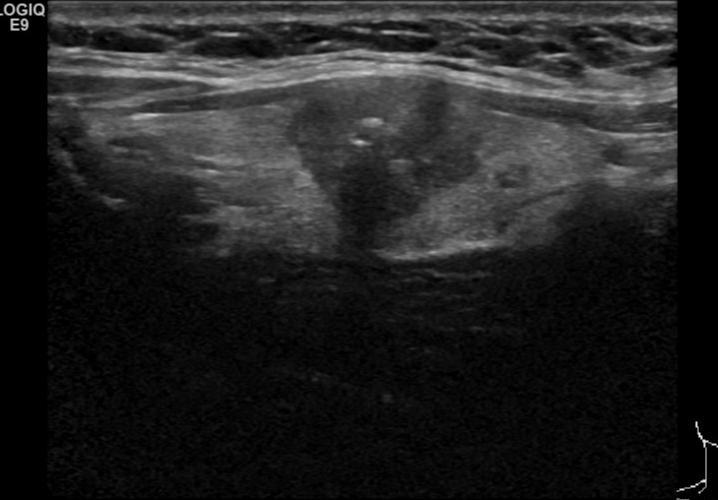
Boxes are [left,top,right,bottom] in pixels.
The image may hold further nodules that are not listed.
Thyroid sonogram, B-mode.
{"nodules": [{"box": [288,79,486,236]}], "biopsy": "malignant"}